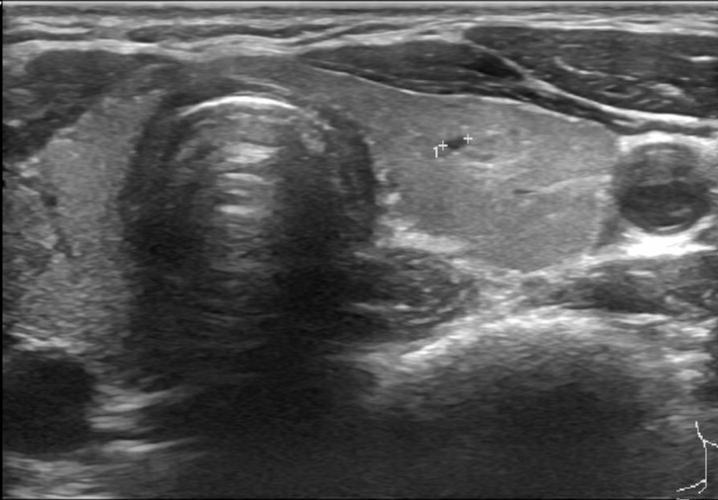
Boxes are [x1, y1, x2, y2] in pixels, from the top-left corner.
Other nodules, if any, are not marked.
This is a B-mode ultrasound image of the thyroid gland.
nodule box: [442, 133, 465, 159]
biopsy: benign